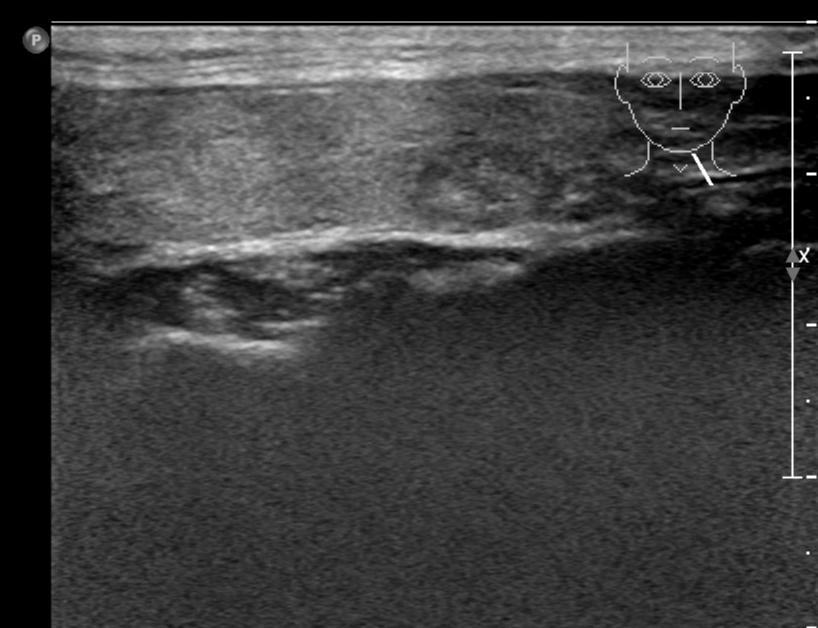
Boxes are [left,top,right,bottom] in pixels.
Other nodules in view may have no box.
Neck ultrasound showing the thyroid, grey scale.
A thyroid nodule occupies [399,127,567,225]. Benign on biopsy.